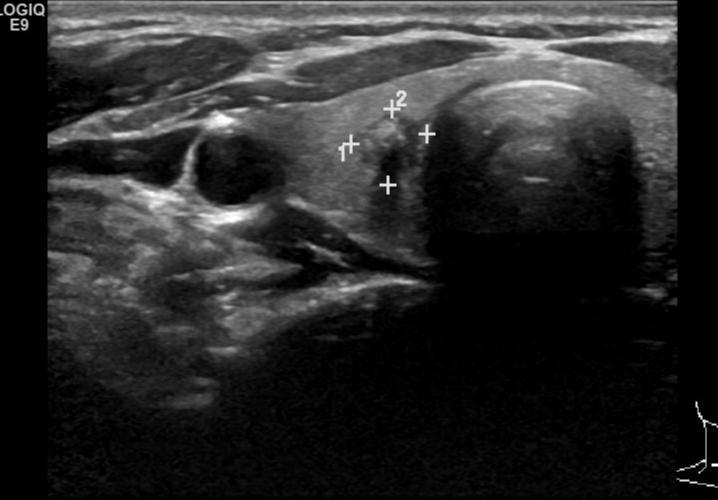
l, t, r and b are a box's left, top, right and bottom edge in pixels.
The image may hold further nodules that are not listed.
B-mode thyroid ultrasound.
Nodule: (l=357, t=111, r=426, b=176)
Biopsy result: malignant